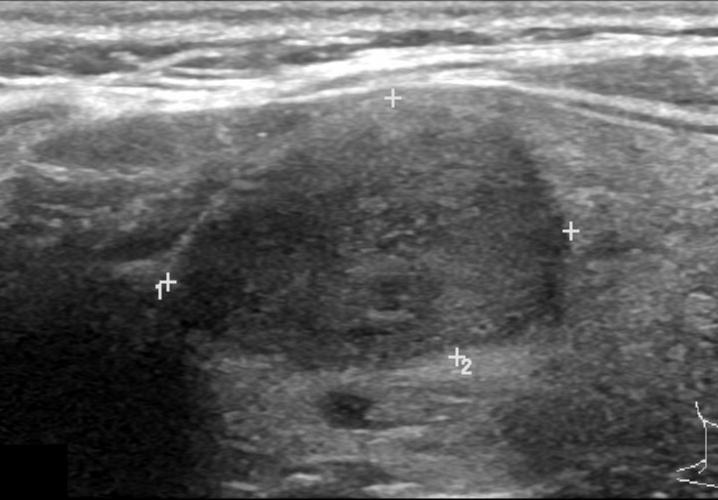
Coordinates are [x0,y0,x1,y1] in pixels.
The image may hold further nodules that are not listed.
Ultrasound of the thyroid gland, two-dimensional grey-scale view.
At [170,98,561,367] there is a thyroid nodule that proved malignant on biopsy.